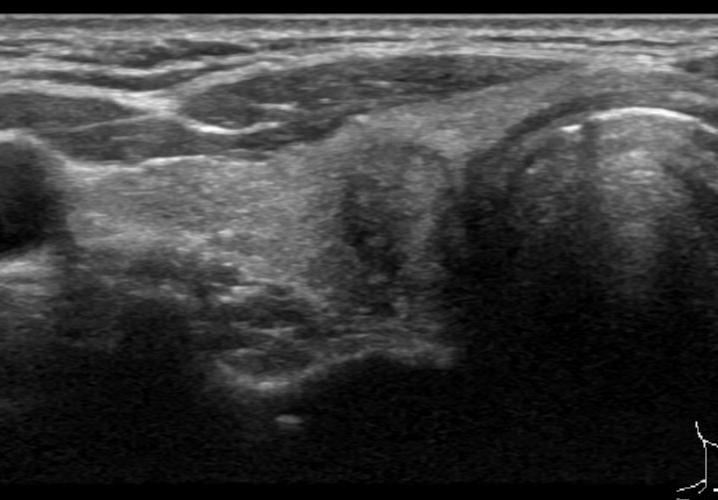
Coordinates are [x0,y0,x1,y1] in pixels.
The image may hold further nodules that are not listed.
B-mode ultrasound of the thyroid.
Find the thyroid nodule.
The nodule is at [332,123,464,296].
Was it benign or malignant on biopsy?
It was malignant on biopsy.